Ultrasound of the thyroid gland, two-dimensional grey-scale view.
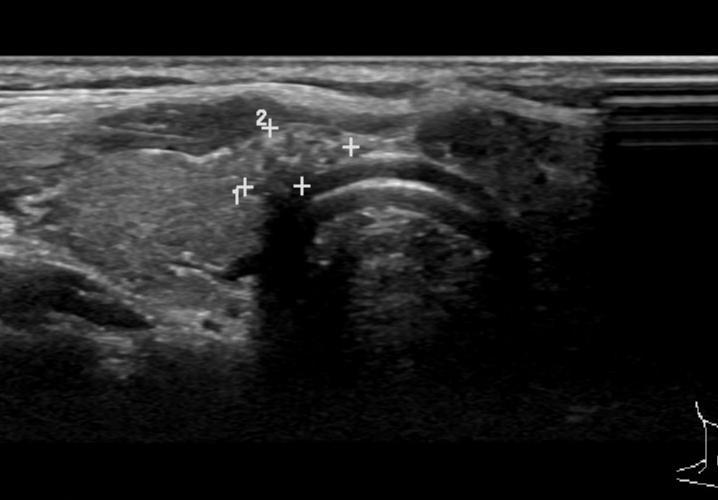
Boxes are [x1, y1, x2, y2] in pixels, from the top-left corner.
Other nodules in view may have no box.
{"nodules": [{"box": [247, 133, 342, 190]}], "biopsy": "malignant"}